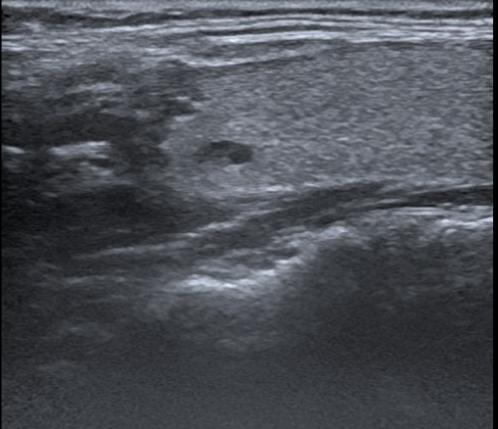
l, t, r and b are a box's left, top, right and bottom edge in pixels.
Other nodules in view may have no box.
B-mode ultrasound of the thyroid.
A benign thyroid nodule, confirmed by biopsy, at (l=190, t=136, r=261, b=171).